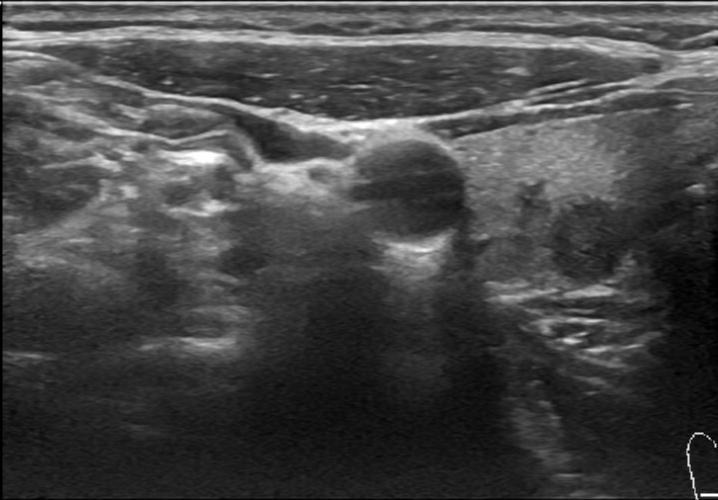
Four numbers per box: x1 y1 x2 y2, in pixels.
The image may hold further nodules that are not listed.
B-mode thyroid ultrasound.
At (541 183 636 292) there is a thyroid nodule that proved malignant on biopsy.